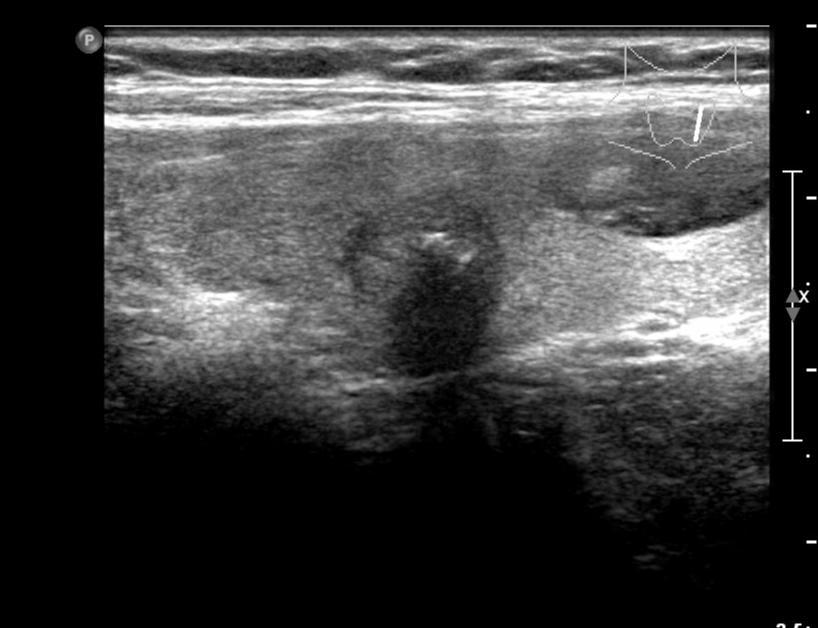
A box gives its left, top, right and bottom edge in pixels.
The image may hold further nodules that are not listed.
Thyroid sonogram, B-mode.
There is a thyroid nodule at [341, 180, 513, 374]. It spans about a fifth of the image width. Biopsy confirmed a malignant nodule.